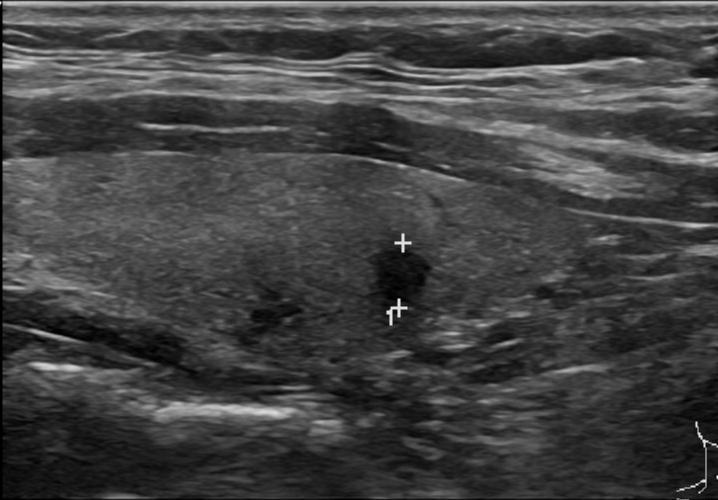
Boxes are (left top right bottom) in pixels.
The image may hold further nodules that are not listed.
B-mode thyroid ultrasound.
biopsy: malignant
nodule box: (369 245 435 306)